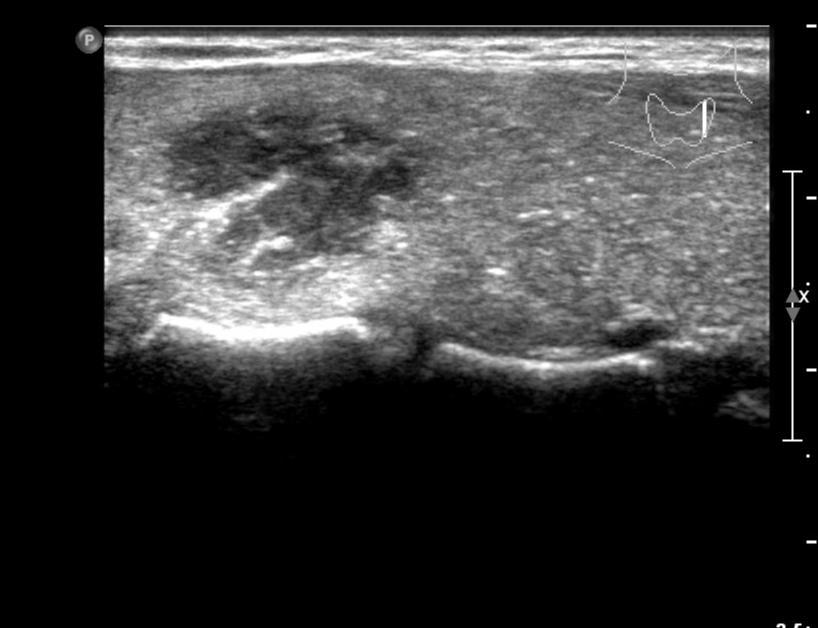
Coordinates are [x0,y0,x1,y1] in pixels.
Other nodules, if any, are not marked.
Neck ultrasound showing the thyroid, grey scale.
At [143,92,418,301] there is a thyroid nodule that proved malignant on biopsy. It spans about a third of the image width.